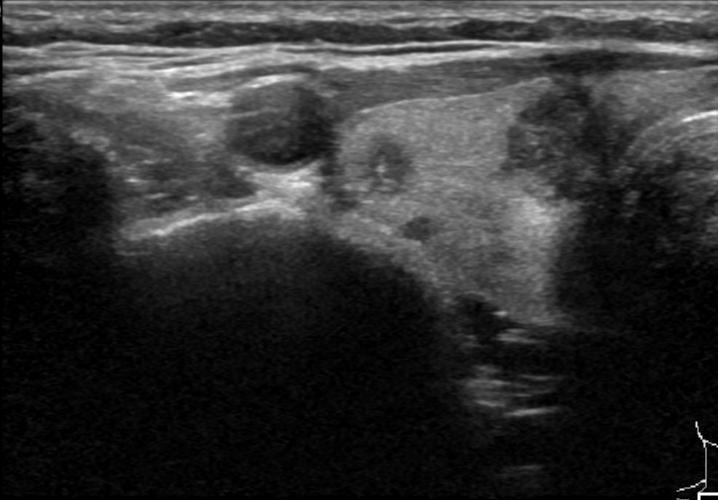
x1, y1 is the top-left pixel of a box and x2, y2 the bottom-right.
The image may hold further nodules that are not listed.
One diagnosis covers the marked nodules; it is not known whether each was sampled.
B-mode ultrasound of the thyroid.
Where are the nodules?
(x1=358 y1=131 x2=409 y2=203); (x1=498 y1=77 x2=631 y2=216) (left to right).
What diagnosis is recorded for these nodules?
One diagnosis is recorded for this image: malignant.